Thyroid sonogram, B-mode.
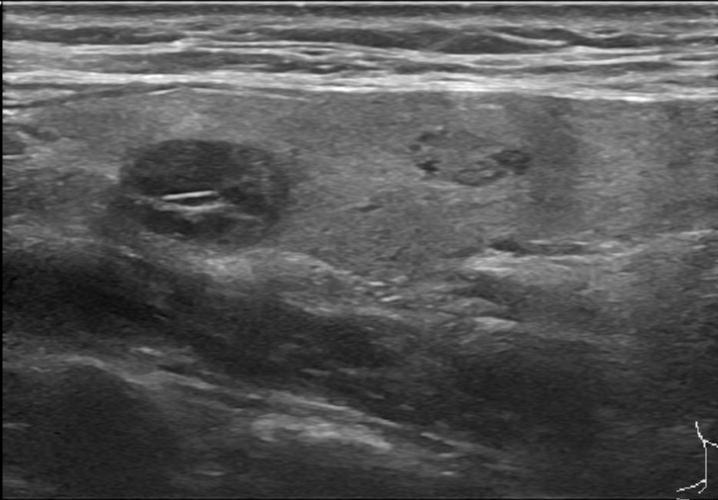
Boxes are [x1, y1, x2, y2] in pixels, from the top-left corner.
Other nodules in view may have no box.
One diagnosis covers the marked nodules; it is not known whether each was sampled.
FINDINGS
Two nodules are marked, from left to right: [118, 131, 295, 259]; [410, 119, 533, 192].
DIAGNOSIS
Benign (one diagnosis for the nodules together).